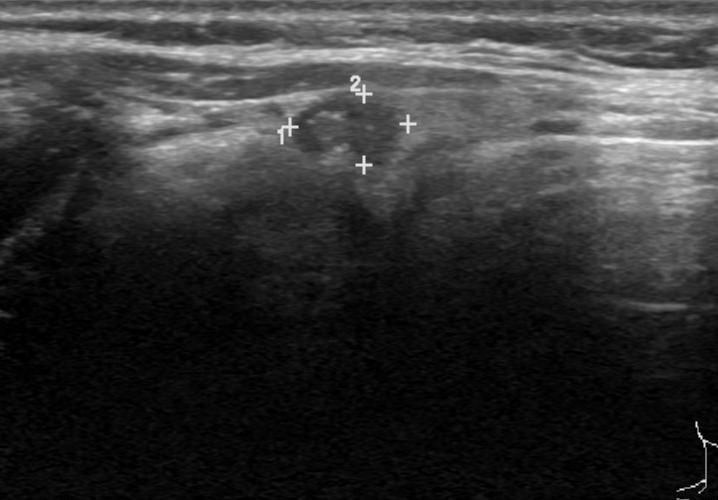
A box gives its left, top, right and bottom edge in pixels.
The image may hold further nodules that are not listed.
Still image from a thyroid ultrasound examination.
{"nodules": [{"box": [287, 85, 404, 170]}], "biopsy": "malignant"}